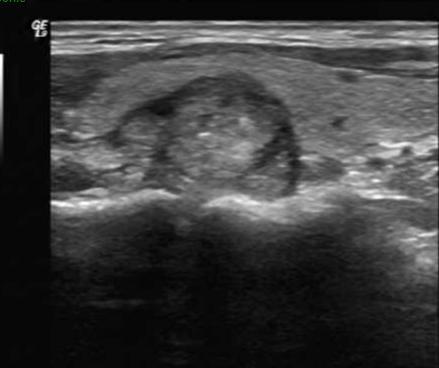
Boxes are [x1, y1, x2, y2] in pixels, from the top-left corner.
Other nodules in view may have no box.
Still image from a thyroid ultrasound examination.
{"nodules": [{"box": [104, 65, 307, 207]}], "biopsy": "malignant"}